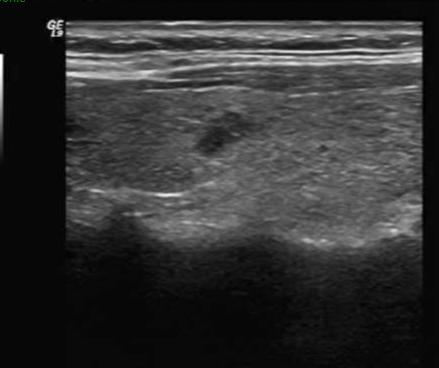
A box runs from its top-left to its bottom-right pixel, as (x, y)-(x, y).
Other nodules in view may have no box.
B-mode ultrasound of the thyroid.
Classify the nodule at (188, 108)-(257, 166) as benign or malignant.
It was malignant on biopsy.